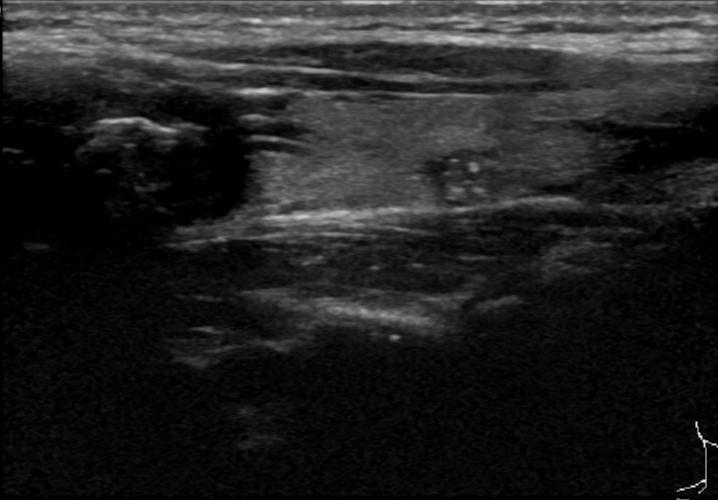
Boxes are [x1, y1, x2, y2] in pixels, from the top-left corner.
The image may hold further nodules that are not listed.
Still image from a thyroid ultrasound examination.
Location: [424, 142, 513, 212]
Pathology: malignant